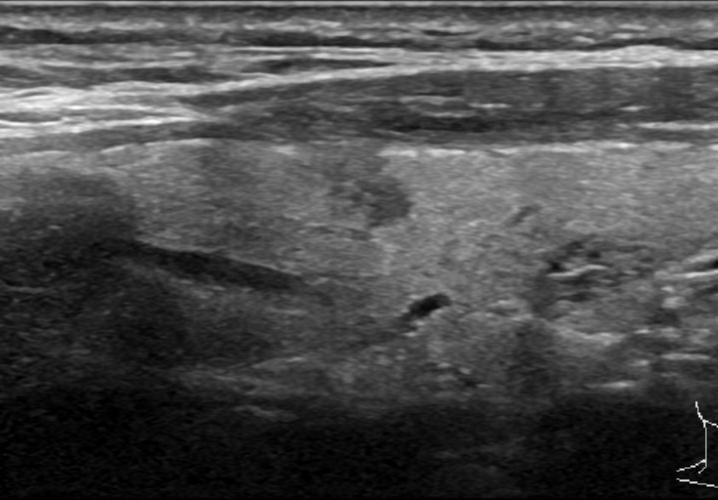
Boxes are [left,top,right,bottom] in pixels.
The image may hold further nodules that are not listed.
B-mode thyroid ultrasound.
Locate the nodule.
At [308,135,422,241].
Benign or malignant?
It was malignant on biopsy.